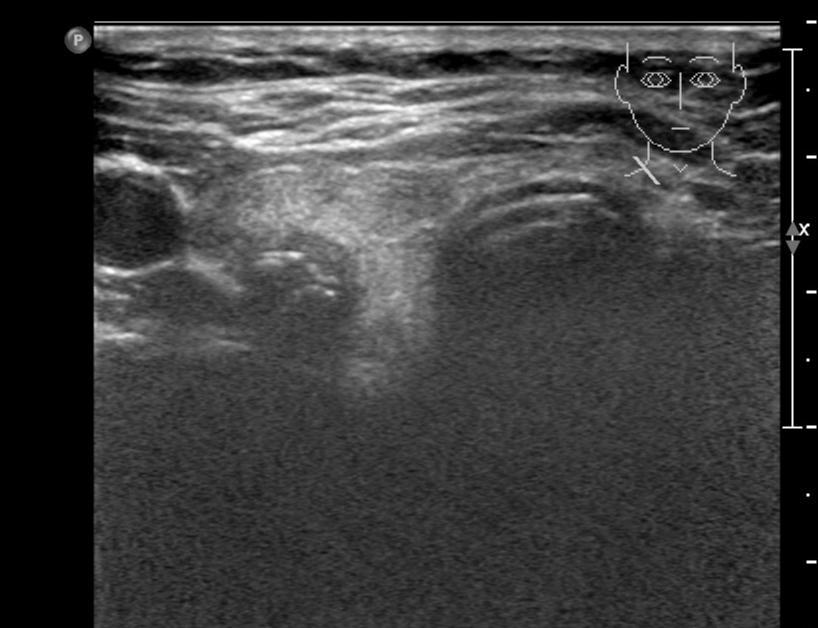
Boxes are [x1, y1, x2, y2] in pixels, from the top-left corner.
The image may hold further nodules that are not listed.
Neck ultrasound showing the thyroid, grey scale.
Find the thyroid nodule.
[226, 232, 355, 335]
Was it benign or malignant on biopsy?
Malignant on biopsy.